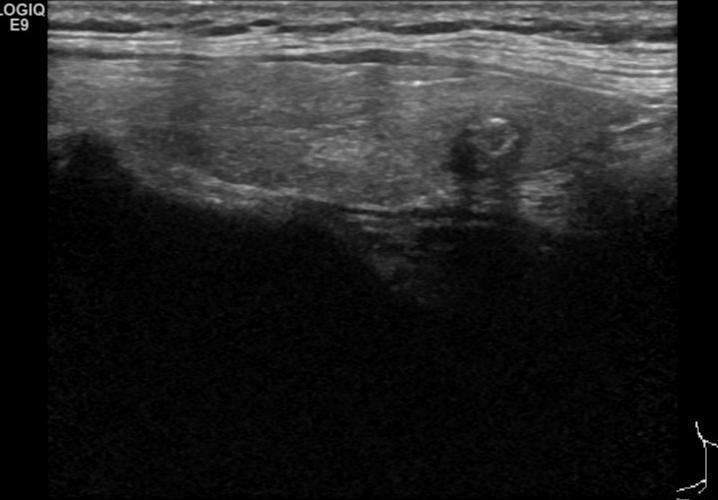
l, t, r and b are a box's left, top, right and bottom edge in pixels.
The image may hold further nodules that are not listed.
This is a B-mode ultrasound image of the thyroid gland.
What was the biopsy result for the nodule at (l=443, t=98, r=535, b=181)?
It was malignant on biopsy.